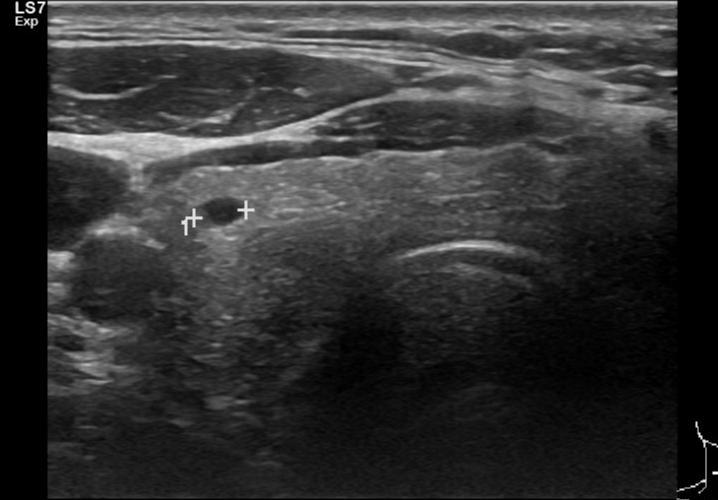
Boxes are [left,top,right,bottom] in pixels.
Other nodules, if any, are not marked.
Thyroid sonogram, B-mode.
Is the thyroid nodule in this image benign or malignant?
Biopsy showed a benign nodule.
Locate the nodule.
At [196,191,245,232].